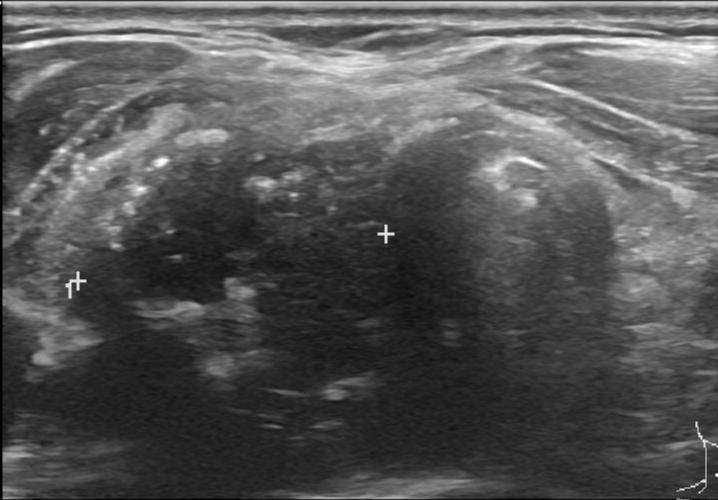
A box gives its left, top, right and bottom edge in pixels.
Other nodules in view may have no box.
Still image from a thyroid ultrasound examination.
Location: [94, 114, 398, 473]
Pathology: malignant